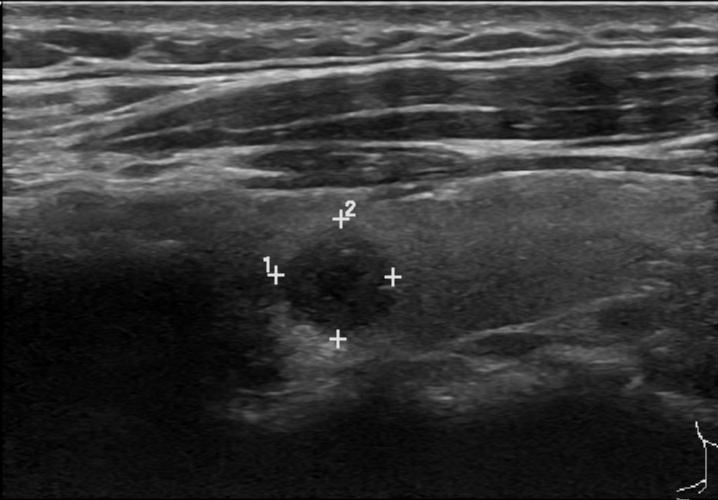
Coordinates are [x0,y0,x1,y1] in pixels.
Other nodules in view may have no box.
B-mode ultrasound of the thyroid.
Location: [277,223,388,332]
Pathology: malignant